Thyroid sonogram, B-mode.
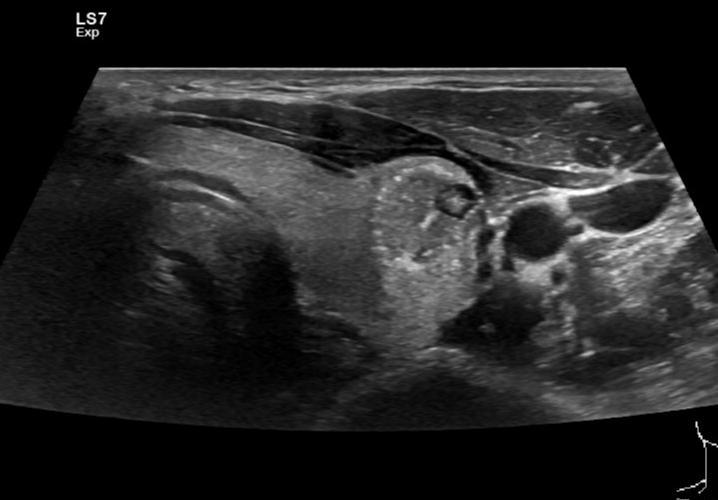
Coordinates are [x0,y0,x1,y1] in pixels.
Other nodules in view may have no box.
{"nodules": [{"box": [372,159,484,279]}], "biopsy": "malignant"}